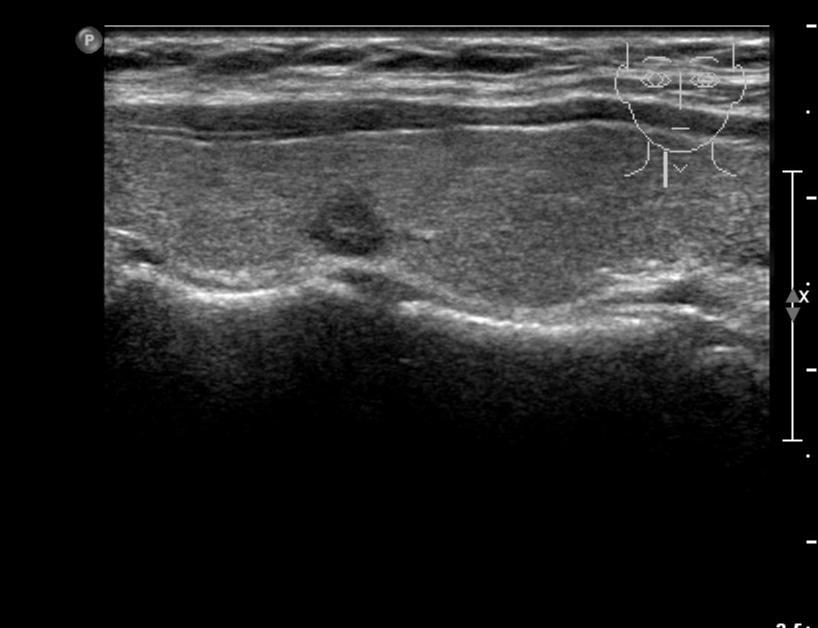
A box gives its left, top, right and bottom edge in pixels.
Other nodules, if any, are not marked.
Neck ultrasound showing the thyroid, grey scale.
Findings: A thyroid nodule occupies [306, 180, 394, 262].
Pathology: Malignant nodule.